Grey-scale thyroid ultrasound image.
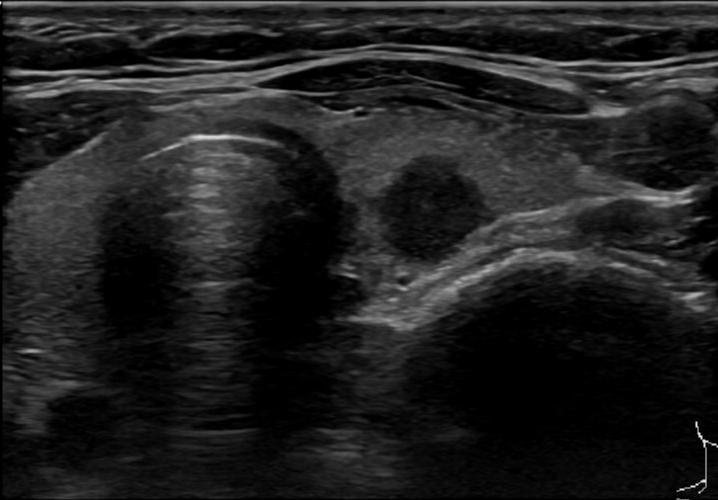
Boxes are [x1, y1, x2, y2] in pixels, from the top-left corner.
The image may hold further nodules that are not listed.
FINDINGS
Thyroid nodule at [368, 140, 500, 272].
BIOPSY
Malignant.